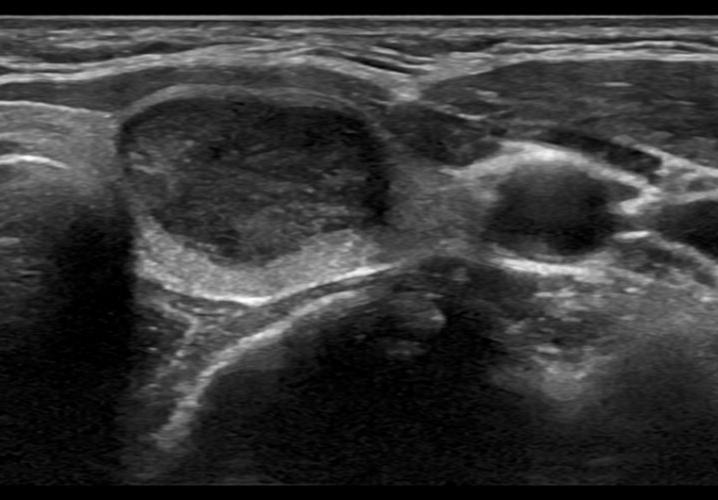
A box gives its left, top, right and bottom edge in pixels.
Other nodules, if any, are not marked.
B-mode thyroid ultrasound.
A malignant thyroid nodule, confirmed by biopsy, at [106, 85, 405, 270].